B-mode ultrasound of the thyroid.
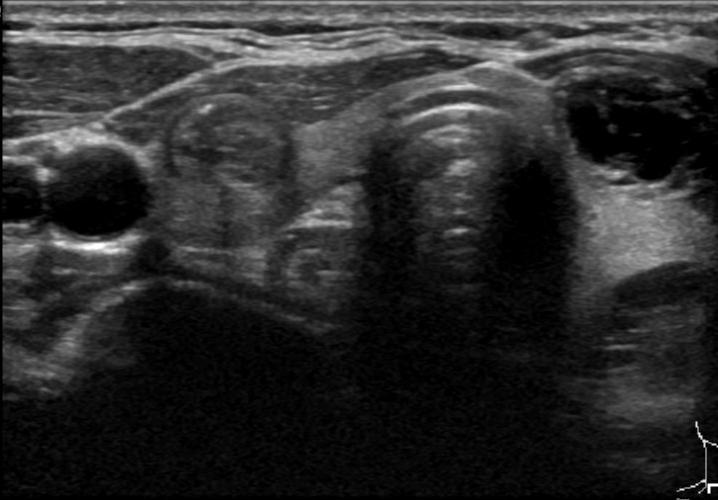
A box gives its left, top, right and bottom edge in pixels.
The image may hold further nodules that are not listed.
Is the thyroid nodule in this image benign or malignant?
Biopsy showed a malignant nodule.
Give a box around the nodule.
[160, 83, 301, 200]